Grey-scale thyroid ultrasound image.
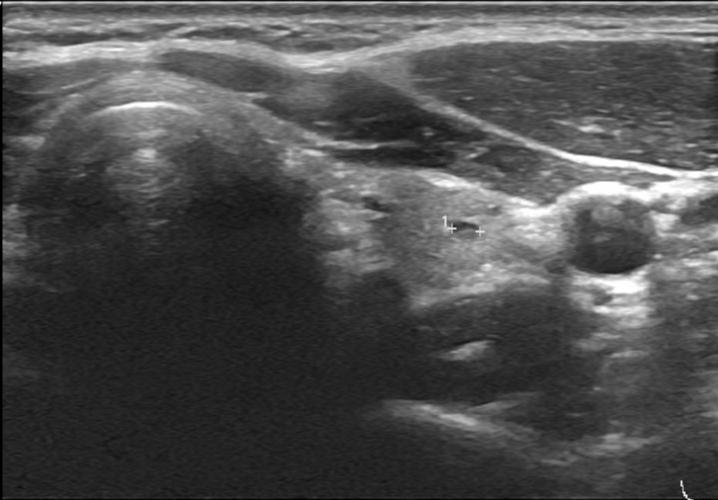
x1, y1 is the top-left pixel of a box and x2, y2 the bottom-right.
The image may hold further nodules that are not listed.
Findings: A thyroid nodule is seen at (x1=448 y1=212 x2=485 y2=243).
Pathology: Benign.